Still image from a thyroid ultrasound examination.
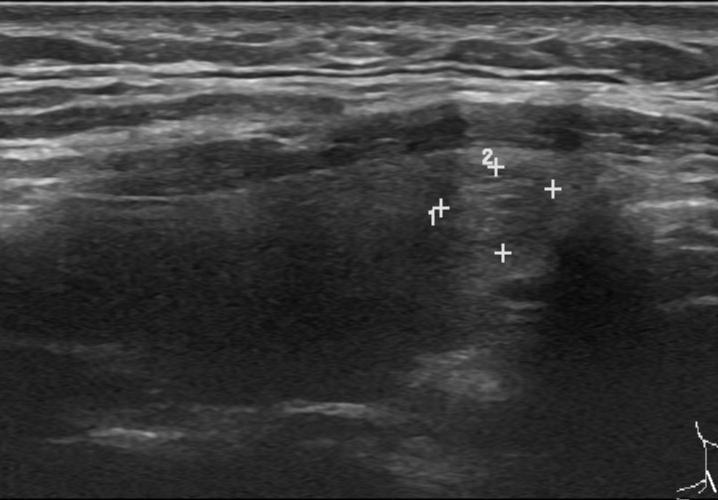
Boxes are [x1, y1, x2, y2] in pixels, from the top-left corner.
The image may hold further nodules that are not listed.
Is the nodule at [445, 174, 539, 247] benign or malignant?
Biopsy showed a benign nodule.